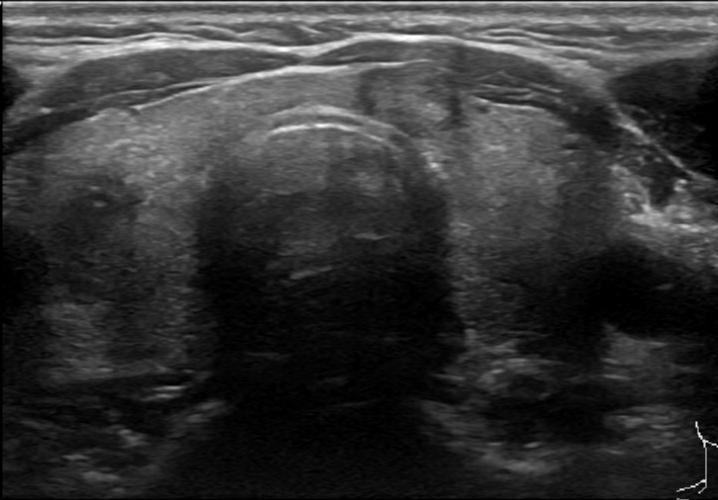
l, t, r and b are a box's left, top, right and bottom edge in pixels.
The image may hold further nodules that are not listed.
B-mode ultrasound of the thyroid.
At (l=342, t=49, r=482, b=142) there is a thyroid nodule that proved malignant on biopsy.